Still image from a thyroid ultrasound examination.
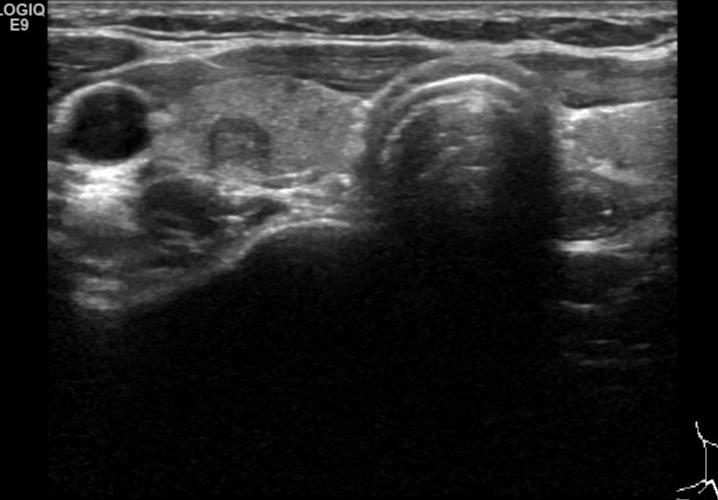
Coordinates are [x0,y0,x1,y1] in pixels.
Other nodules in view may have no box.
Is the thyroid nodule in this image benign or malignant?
Malignant on biopsy.
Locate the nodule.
The nodule is at [203,112,269,165].